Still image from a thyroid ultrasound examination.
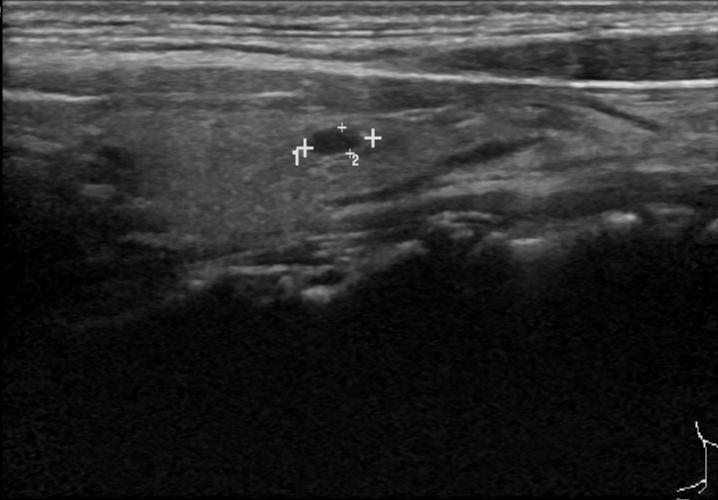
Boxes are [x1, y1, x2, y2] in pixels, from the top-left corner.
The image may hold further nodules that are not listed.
Benign nodule (biopsy-confirmed): [308, 127, 362, 156]. Its width is under a tenth of the image's.